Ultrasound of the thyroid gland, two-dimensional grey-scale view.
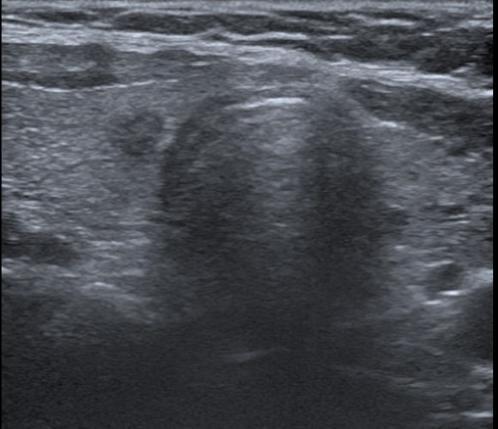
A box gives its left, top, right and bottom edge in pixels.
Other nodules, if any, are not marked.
Nodule: [99, 105, 167, 166]
Biopsy result: malignant